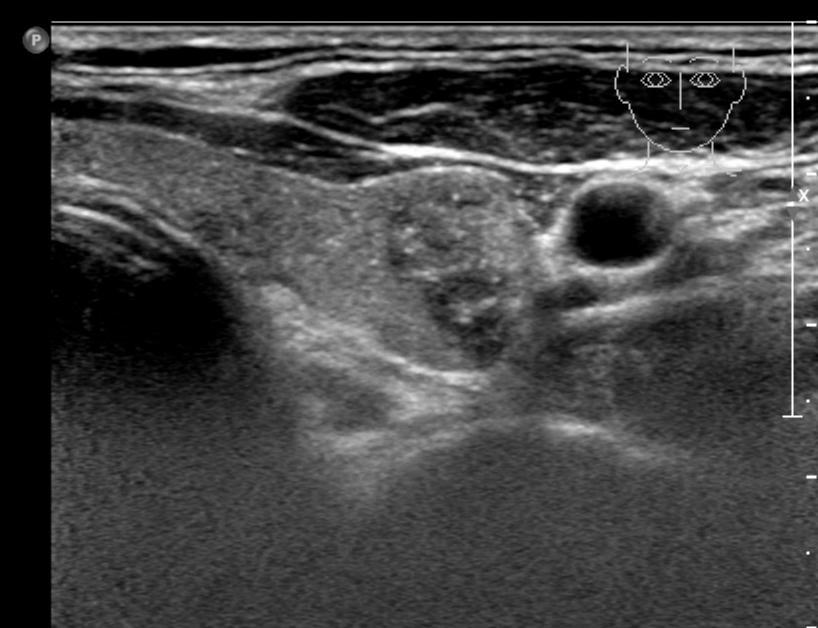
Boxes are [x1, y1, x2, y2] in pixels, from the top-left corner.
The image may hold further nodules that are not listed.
Ultrasound of the thyroid gland, two-dimensional grey-scale view.
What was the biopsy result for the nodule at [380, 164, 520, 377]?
It was malignant on biopsy.